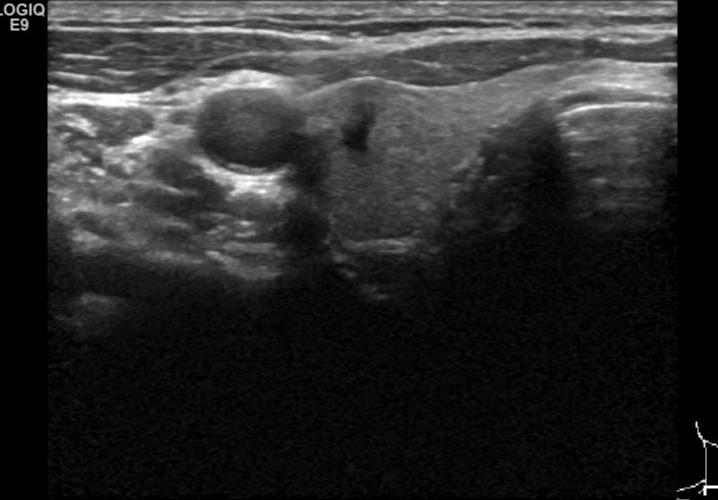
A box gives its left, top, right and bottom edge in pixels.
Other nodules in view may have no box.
Still image from a thyroid ultrasound examination.
{"nodules": [{"box": [336, 96, 380, 159]}], "biopsy": "malignant"}